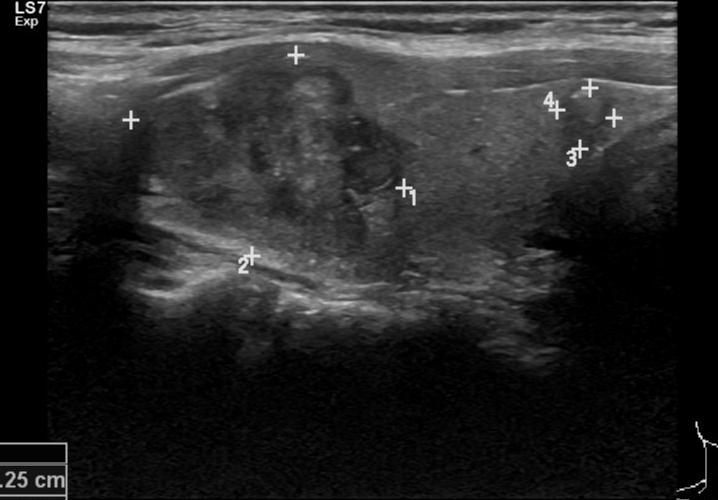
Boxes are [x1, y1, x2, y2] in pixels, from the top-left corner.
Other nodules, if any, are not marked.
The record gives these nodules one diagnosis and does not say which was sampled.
Still image from a thyroid ultrasound examination.
{"nodules": [{"box": [138, 62, 402, 256]}, {"box": [561, 89, 614, 144]}], "recorded_diagnosis": "malignant"}